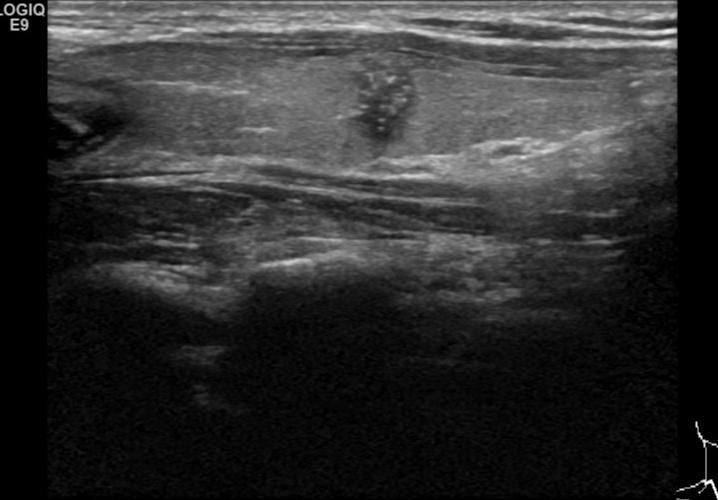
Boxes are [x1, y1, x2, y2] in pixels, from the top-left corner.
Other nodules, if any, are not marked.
Grey-scale thyroid ultrasound image.
{"nodules": [{"box": [334, 57, 425, 142]}], "biopsy": "malignant"}